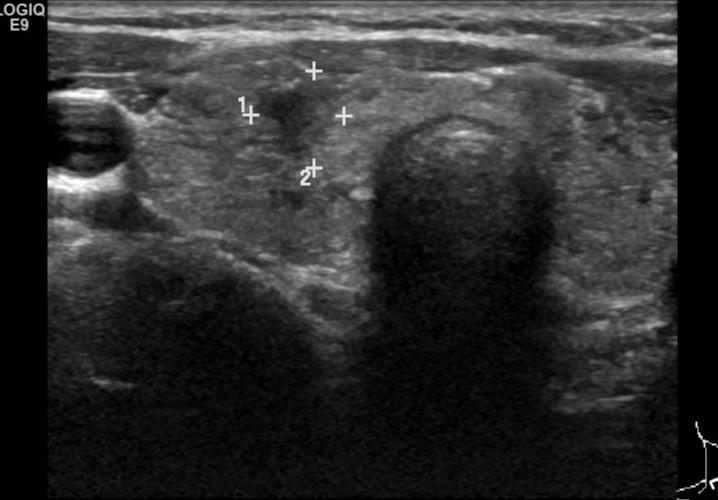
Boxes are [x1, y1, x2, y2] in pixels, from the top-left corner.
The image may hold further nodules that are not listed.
Grey-scale thyroid ultrasound image.
biopsy: malignant
nodule box: [252, 70, 338, 160]